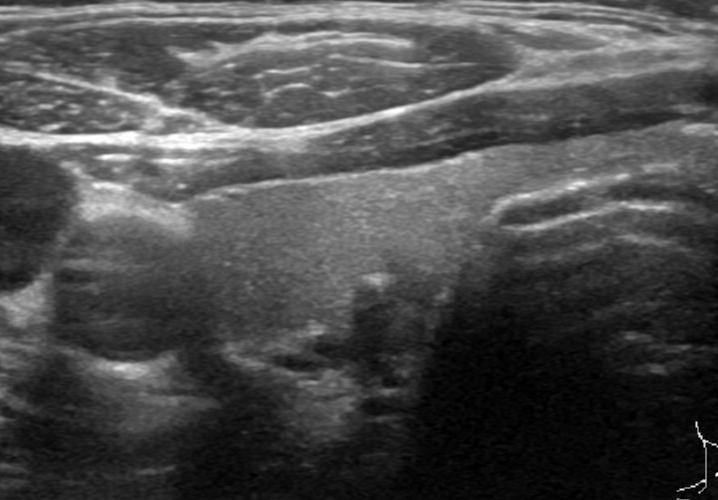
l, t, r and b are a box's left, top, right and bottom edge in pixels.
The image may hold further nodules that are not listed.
Grey-scale thyroid ultrasound image.
Location: (l=327, t=254, r=454, b=372)
Pathology: malignant